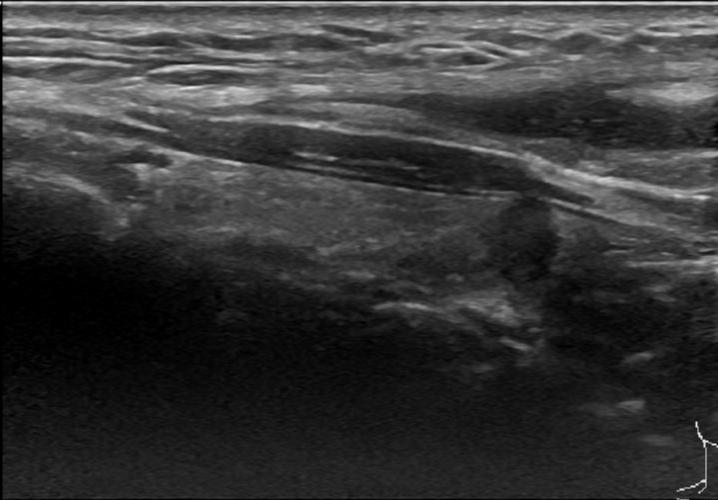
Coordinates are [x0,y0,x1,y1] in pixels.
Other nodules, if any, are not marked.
B-mode ultrasound of the thyroid.
Nodule: [472,190,571,300]
Biopsy result: malignant